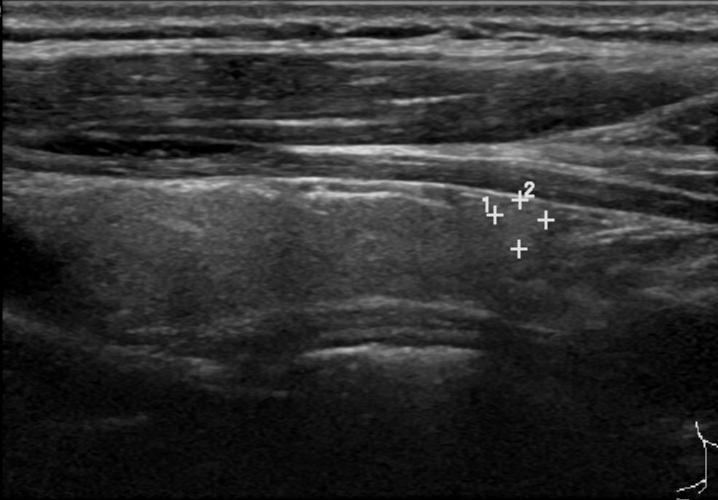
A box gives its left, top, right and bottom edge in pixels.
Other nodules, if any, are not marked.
B-mode ultrasound of the thyroid.
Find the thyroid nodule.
At [501, 203, 542, 246].
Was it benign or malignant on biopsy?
Benign on biopsy.